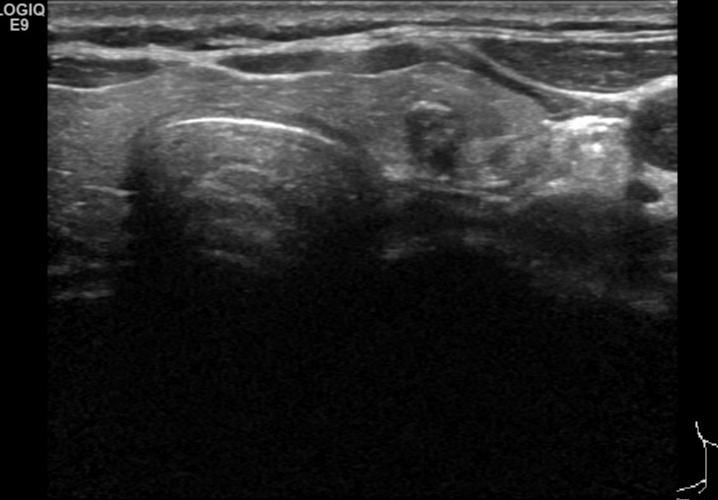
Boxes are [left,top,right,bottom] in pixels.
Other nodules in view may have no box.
Ultrasound of the thyroid gland, two-dimensional grey-scale view.
{"nodules": [{"box": [396,89,473,172]}], "biopsy": "malignant"}